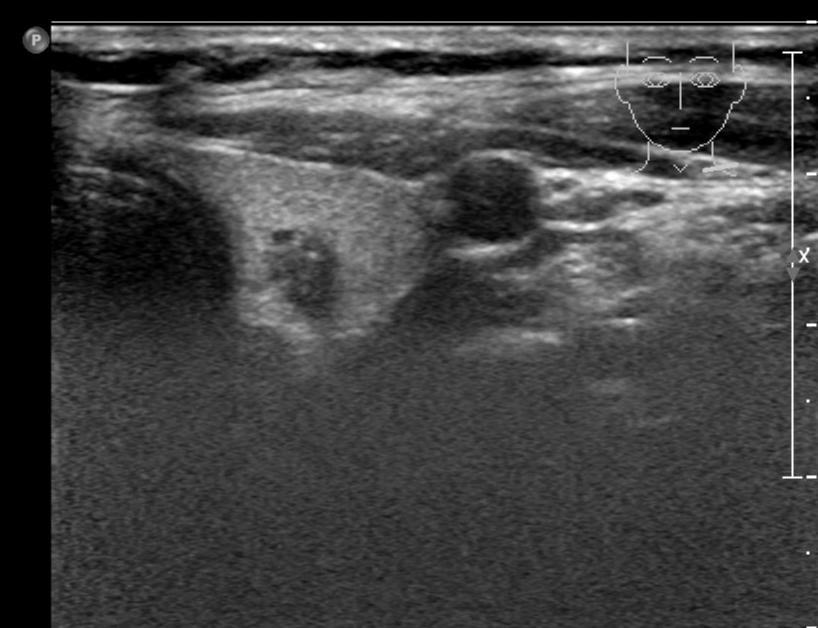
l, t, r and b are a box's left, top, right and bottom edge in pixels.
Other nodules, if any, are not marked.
B-mode thyroid ultrasound.
There is a thyroid nodule at (l=250, t=213, r=355, b=329). Biopsy showed it to be malignant.